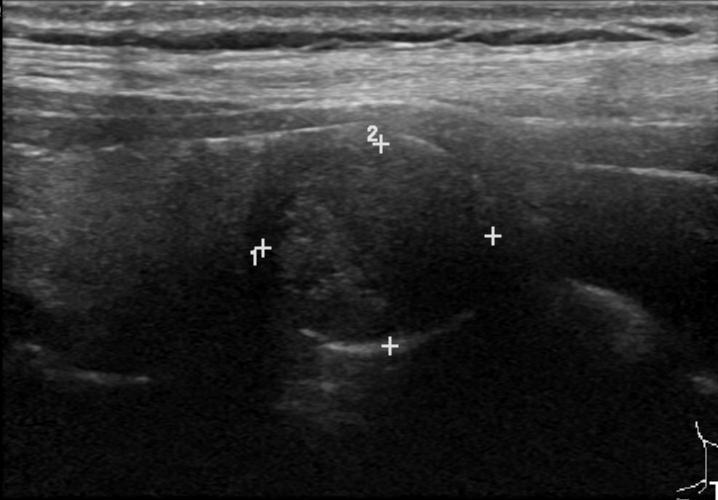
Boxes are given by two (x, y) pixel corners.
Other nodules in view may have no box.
Grey-scale thyroid ultrasound image.
Finding: There is a thyroid nodule at (264, 131)-(490, 349).
Outcome: Malignant.